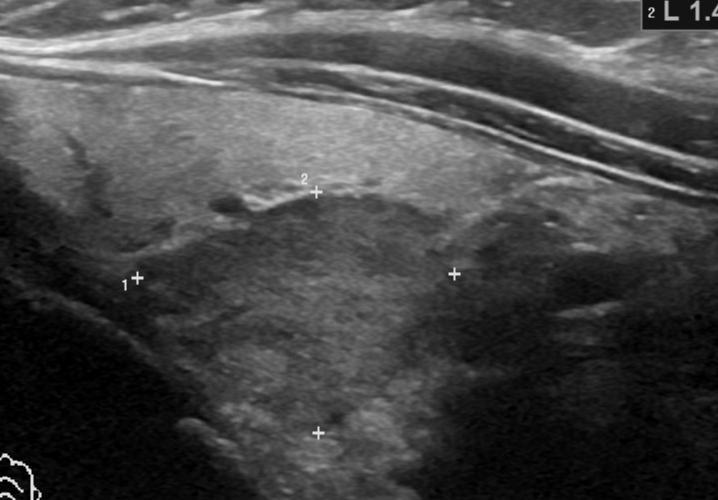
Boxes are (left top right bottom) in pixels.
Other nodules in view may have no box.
B-mode thyroid ultrasound.
Ultrasound: Thyroid nodule at (151 185 475 443). It spans about half of the image width.
Biopsy: Benign nodule.